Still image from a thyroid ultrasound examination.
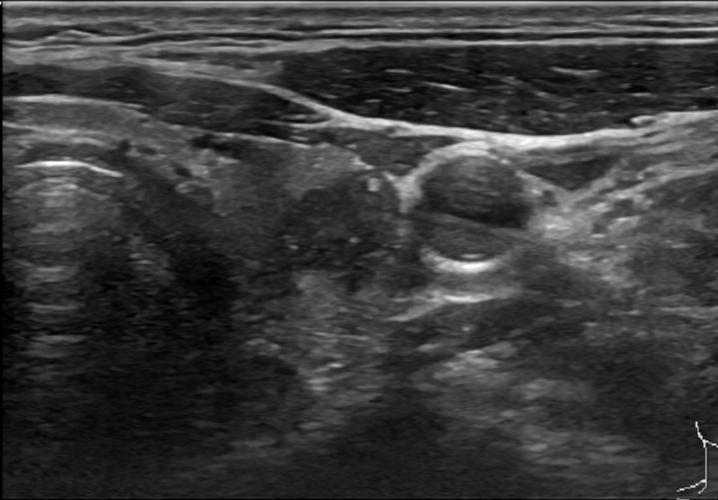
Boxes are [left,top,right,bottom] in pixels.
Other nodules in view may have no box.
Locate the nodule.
At [273,163,405,299].
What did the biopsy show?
Malignant.